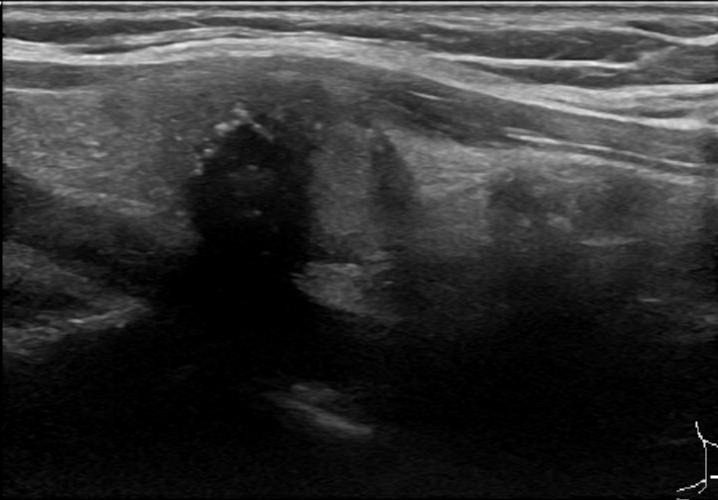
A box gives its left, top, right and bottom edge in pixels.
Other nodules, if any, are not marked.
Grey-scale thyroid ultrasound image.
Biopsy result: malignant
Nodule: [174, 79, 424, 264]